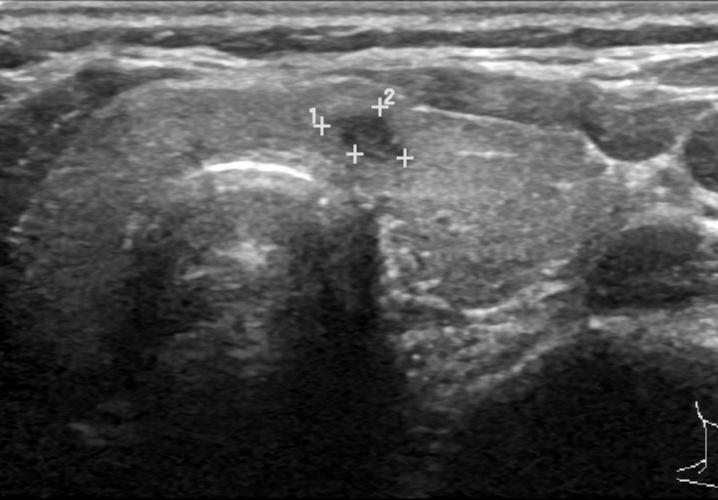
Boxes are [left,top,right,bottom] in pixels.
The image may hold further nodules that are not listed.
This is a B-mode ultrasound image of the thyroid gland.
{"nodules": [{"box": [333,106,404,166]}], "biopsy": "benign"}